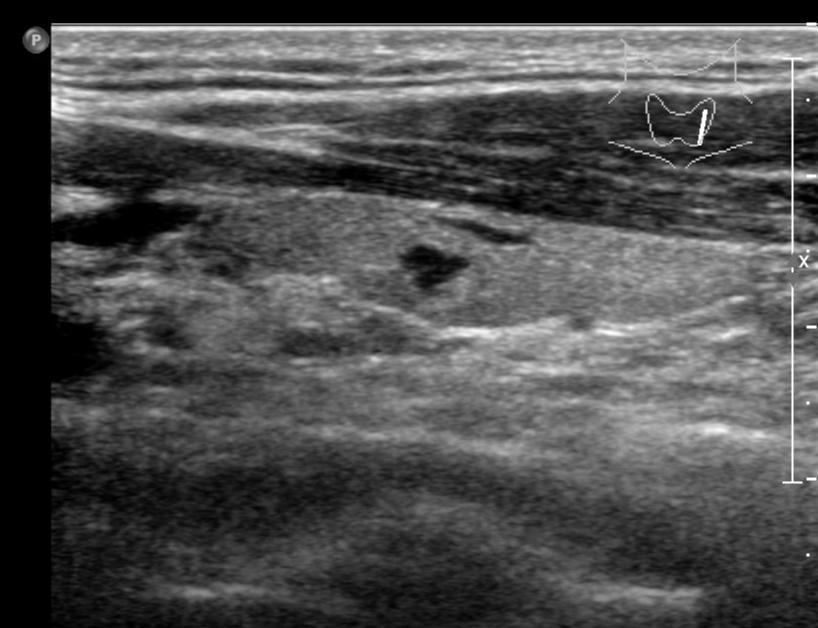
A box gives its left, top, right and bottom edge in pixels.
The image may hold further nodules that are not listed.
Grey-scale thyroid ultrasound image.
A thyroid nodule is seen at [392, 234, 485, 302]. Malignant on biopsy.